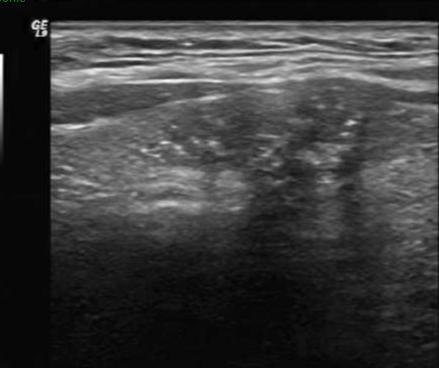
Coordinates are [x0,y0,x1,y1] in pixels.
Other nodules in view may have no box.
Thyroid sonogram, B-mode.
Location: [158,82,386,194]
Pathology: malignant